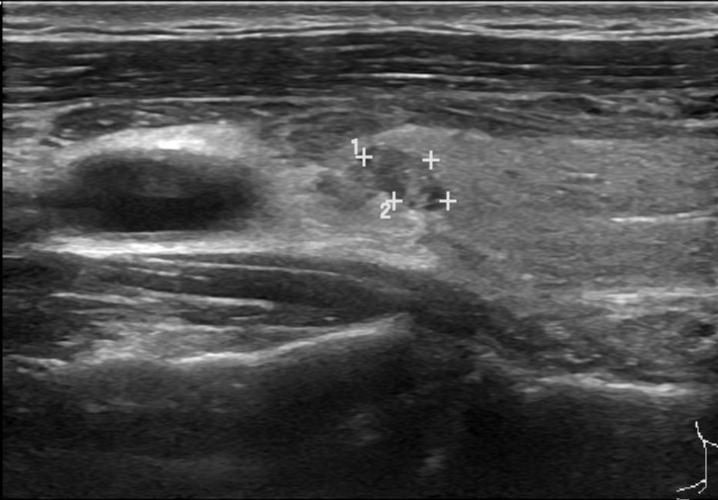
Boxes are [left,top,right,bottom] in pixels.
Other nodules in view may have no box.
Thyroid sonogram, B-mode.
Biopsy-proven benign nodule at [366,141,446,211]. Its width is about a tenth of the image's.